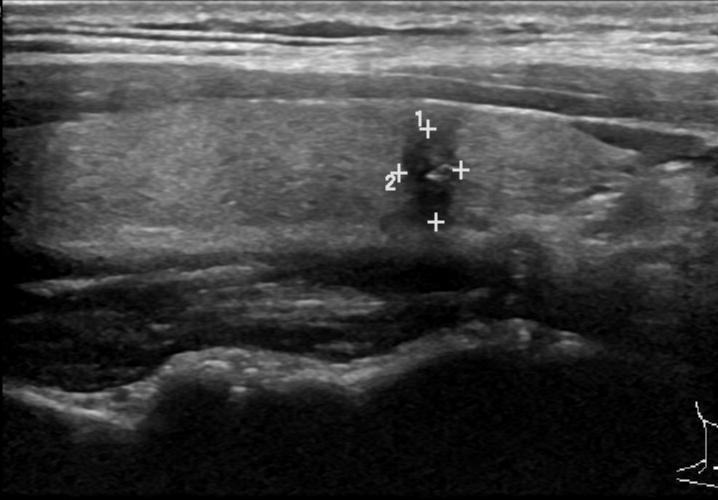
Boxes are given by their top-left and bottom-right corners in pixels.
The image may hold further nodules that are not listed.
Neck ultrasound showing the thyroid, grey scale.
A nodule lies at (397,125) to (460,218). The biopsy-confirmed diagnosis is malignant.